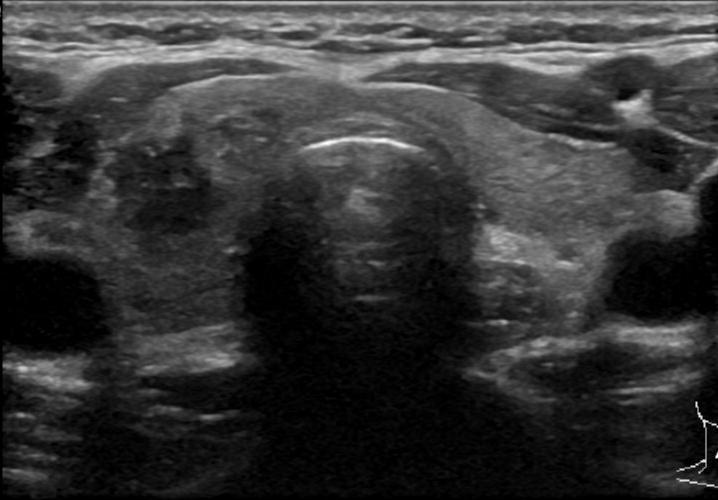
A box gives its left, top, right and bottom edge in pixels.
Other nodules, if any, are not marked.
Neck ultrasound showing the thyroid, grey scale.
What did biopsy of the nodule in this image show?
Malignant.
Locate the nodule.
The nodule is at [102, 126, 231, 260].